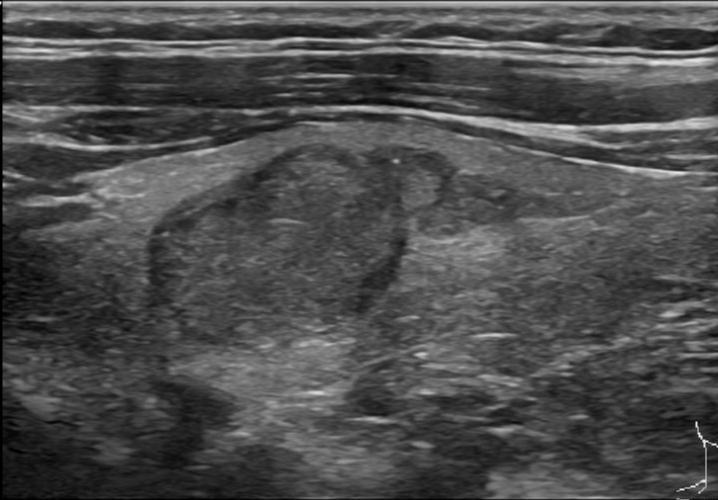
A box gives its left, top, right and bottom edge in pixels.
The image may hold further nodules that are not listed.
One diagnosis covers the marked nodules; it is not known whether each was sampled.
Grey-scale thyroid ultrasound image.
Findings: There are two marked nodules: [142, 138, 413, 366]; [370, 129, 518, 243] (left to right).
Recorded diagnosis: Malignant (one diagnosis for the nodules together).